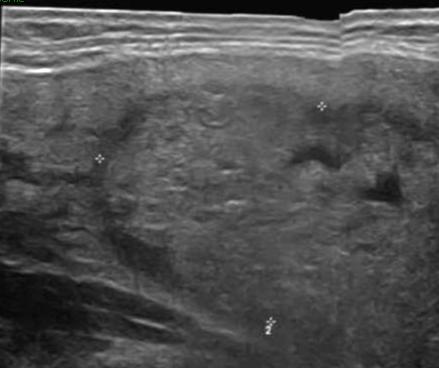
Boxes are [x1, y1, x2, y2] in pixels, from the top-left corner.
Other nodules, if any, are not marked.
B-mode ultrasound of the thyroid.
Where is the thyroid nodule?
The nodule is at [99, 70, 439, 333].
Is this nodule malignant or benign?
Biopsy showed a benign nodule.